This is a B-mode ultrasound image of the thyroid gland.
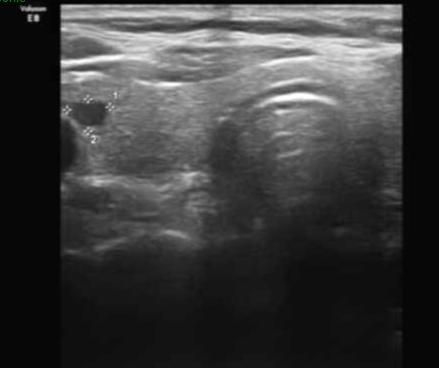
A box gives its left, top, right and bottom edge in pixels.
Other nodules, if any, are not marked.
A nodule lies at [67, 98, 111, 125]. It spans about a tenth of the image width. Biopsy confirmed a benign nodule.